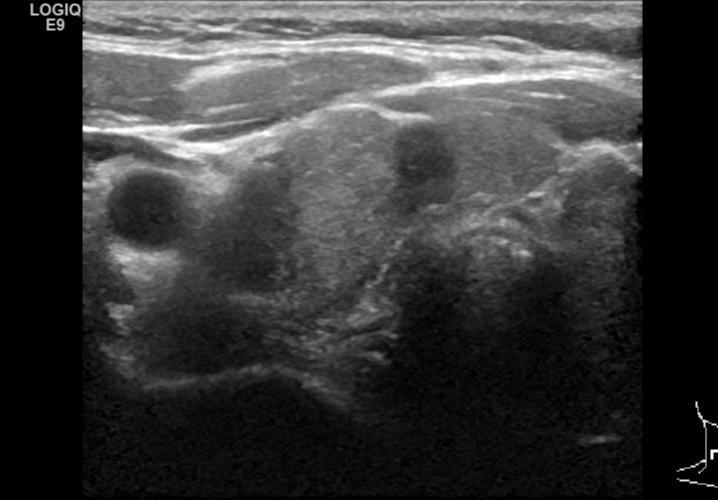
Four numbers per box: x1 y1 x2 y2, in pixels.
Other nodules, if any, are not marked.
B-mode ultrasound of the thyroid.
Pathology: malignant
Location: (386 110 461 198)